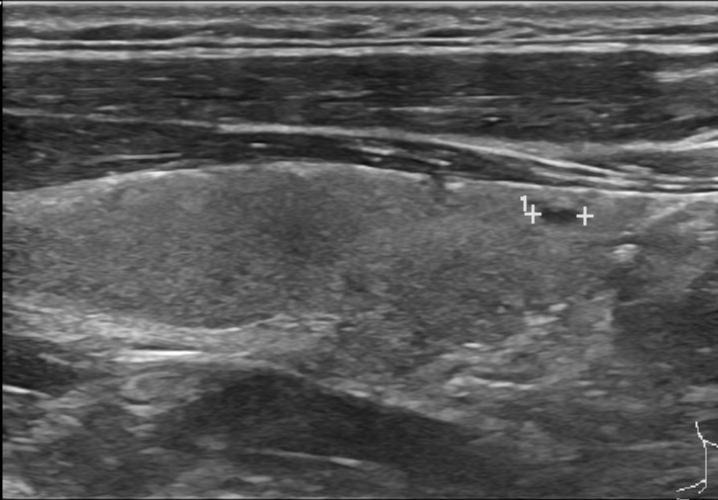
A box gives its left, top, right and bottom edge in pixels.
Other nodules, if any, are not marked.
B-mode ultrasound of the thyroid.
Thyroid nodule at [533, 199, 586, 231]. Biopsy showed it to be benign.